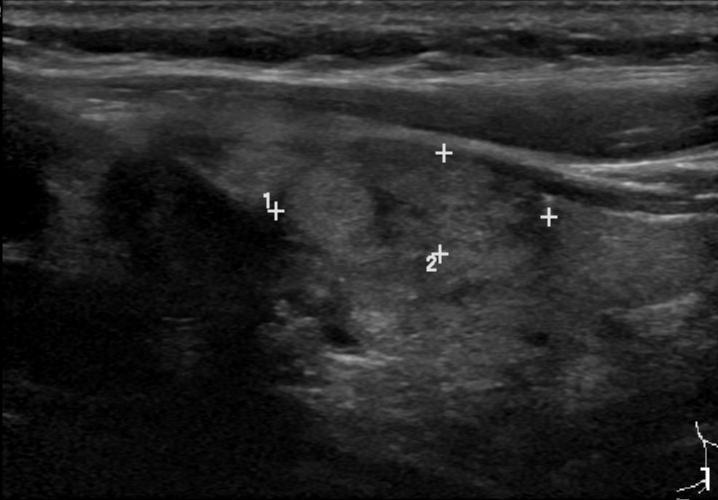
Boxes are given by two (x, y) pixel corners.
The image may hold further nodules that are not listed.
B-mode thyroid ultrasound.
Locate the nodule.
The nodule is at (281, 151)-(541, 266).
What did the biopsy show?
Biopsy showed a benign nodule.